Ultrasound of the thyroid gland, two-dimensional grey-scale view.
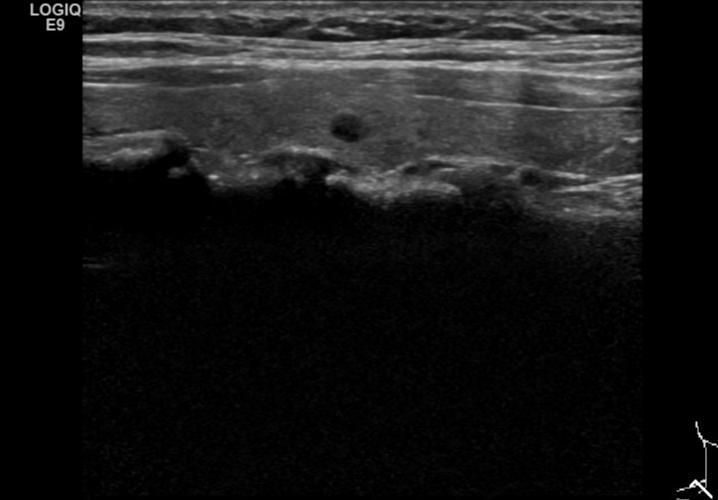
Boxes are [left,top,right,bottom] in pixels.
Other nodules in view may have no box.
Findings: There is a thyroid nodule at [328,107,376,151].
Pathology: Benign nodule.